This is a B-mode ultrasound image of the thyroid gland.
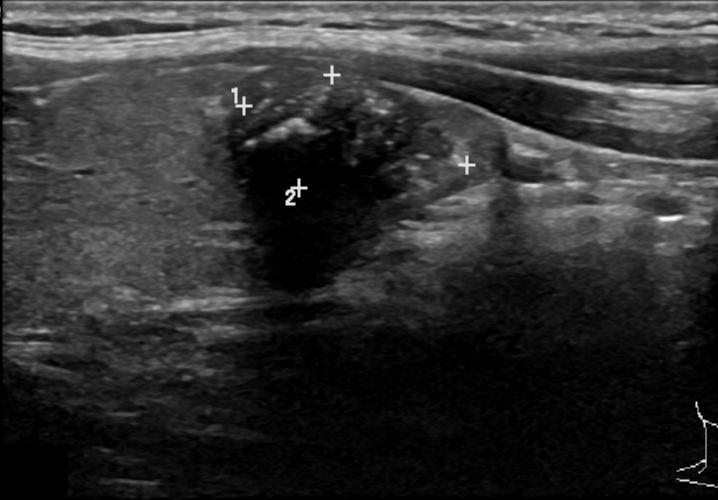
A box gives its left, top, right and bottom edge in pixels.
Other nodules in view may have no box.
Finding: A thyroid nodule occupies [238, 52, 458, 196].
Outcome: Malignant nodule.